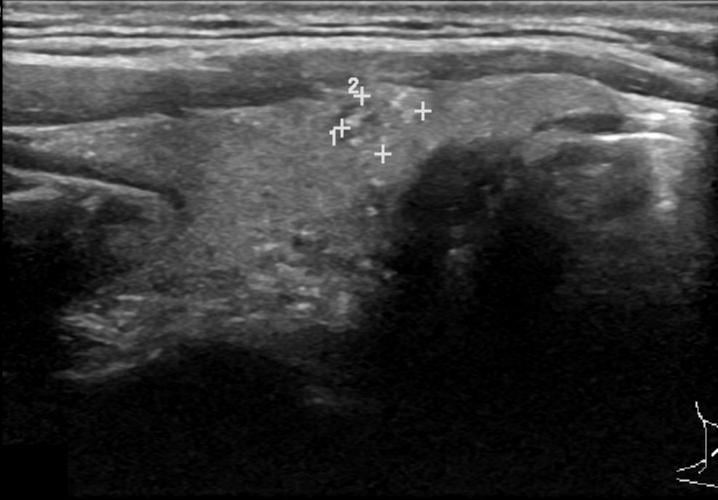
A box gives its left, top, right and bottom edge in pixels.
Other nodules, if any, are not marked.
Grey-scale thyroid ultrasound image.
A thyroid nodule is seen at [342, 95, 424, 148]. It was benign on biopsy.